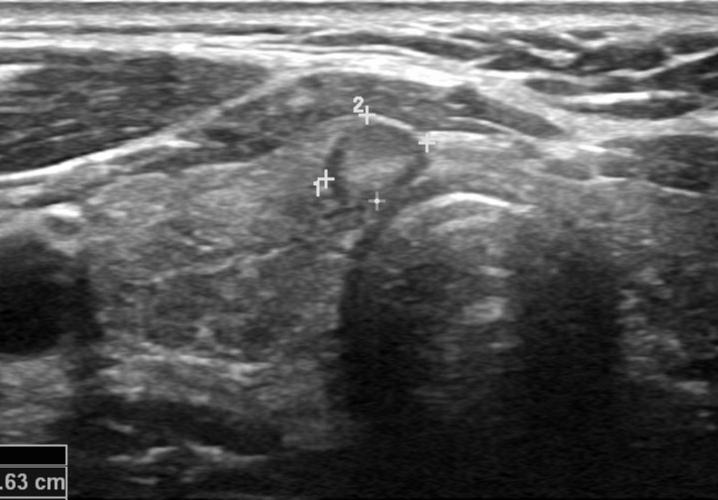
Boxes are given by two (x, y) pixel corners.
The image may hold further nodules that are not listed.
Thyroid sonogram, B-mode.
There is a thyroid nodule at (318, 121)-(434, 204). The biopsy-confirmed diagnosis is benign.